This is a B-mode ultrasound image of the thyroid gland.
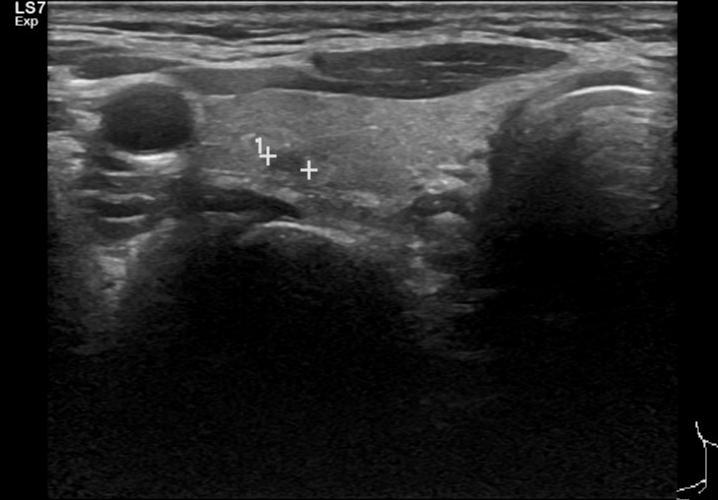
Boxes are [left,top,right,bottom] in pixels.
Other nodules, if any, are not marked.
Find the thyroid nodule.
The nodule is at [272,140,308,178].
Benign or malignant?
Benign on biopsy.